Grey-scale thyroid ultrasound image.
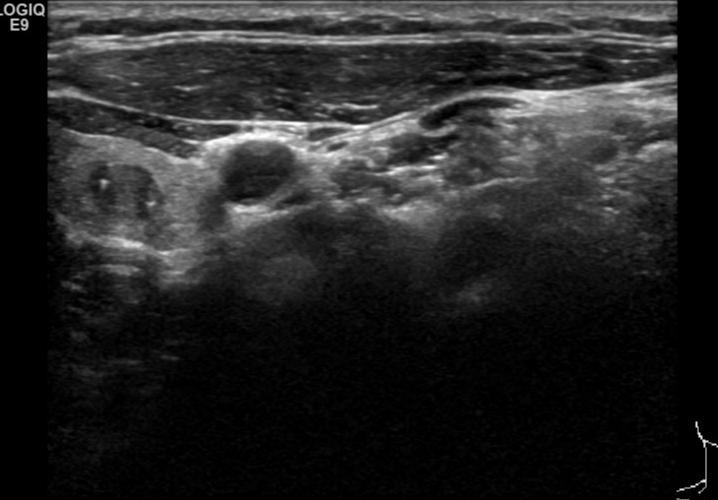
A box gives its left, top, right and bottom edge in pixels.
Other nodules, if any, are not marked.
Findings: Thyroid nodule at [87, 151, 167, 226].
Pathology: Malignant nodule.